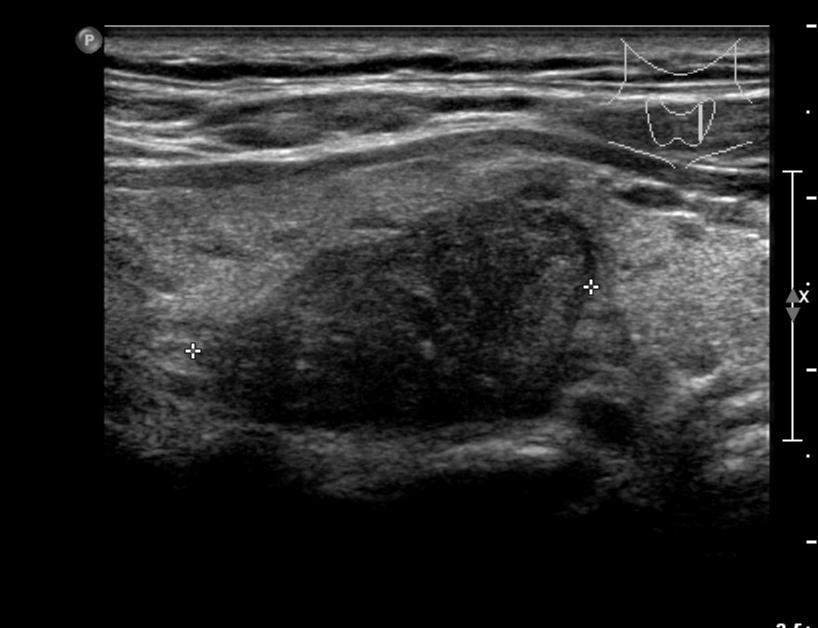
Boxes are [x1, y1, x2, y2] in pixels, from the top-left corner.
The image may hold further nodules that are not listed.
Ultrasound of the thyroid gland, two-dimensional grey-scale view.
{"nodules": [{"box": [182, 196, 601, 448]}], "biopsy": "malignant"}